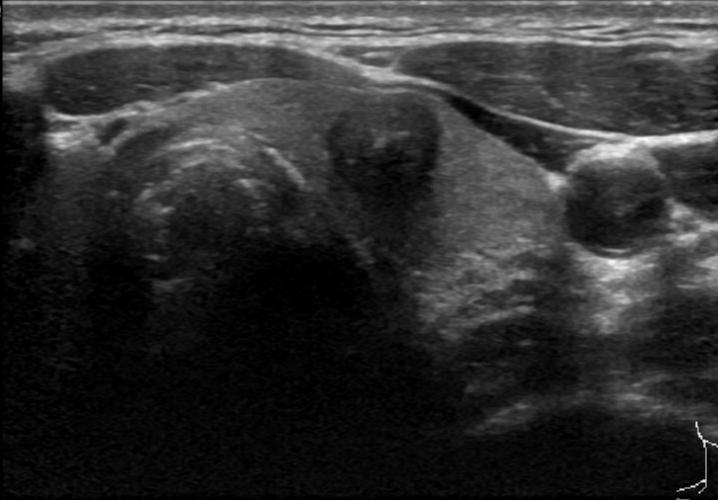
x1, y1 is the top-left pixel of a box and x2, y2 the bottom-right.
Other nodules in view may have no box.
B-mode ultrasound of the thyroid.
A thyroid nodule occupies (x1=309 y1=86 x2=458 y2=211). It was malignant on biopsy.